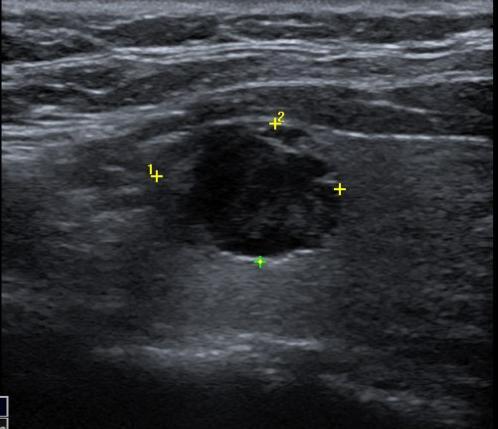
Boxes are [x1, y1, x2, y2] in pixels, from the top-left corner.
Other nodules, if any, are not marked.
Grey-scale thyroid ultrasound image.
nodule box: [162, 127, 332, 262]
biopsy: benign